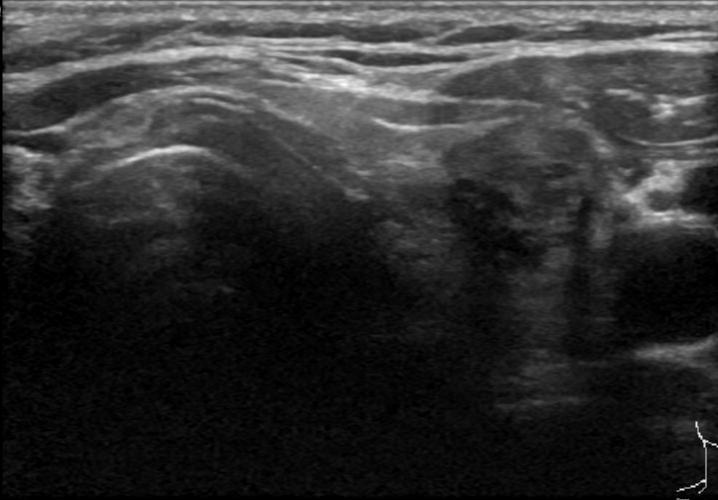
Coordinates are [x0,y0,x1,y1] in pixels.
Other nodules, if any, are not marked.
Still image from a thyroid ultrasound examination.
A thyroid nodule occupies [436,108,629,238]. The biopsy-confirmed diagnosis is malignant.